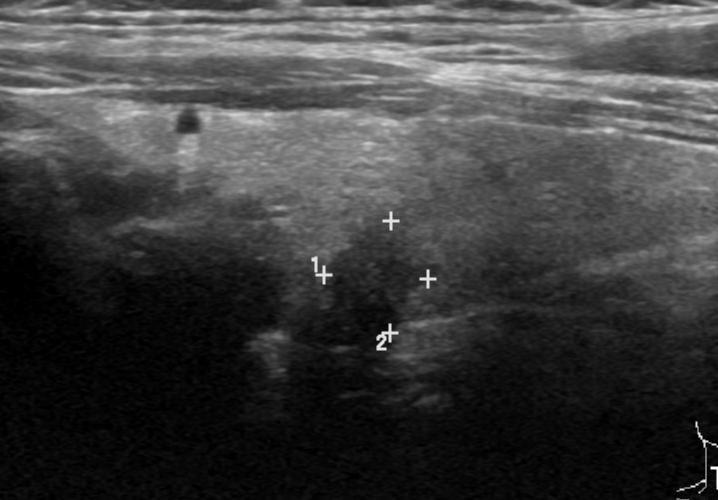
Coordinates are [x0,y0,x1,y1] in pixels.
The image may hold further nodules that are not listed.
Neck ultrasound showing the thyroid, grey scale.
Finding: There is a thyroid nodule at [330,227,426,325]. It spans about an eighth of the image width.
Outcome: Malignant.